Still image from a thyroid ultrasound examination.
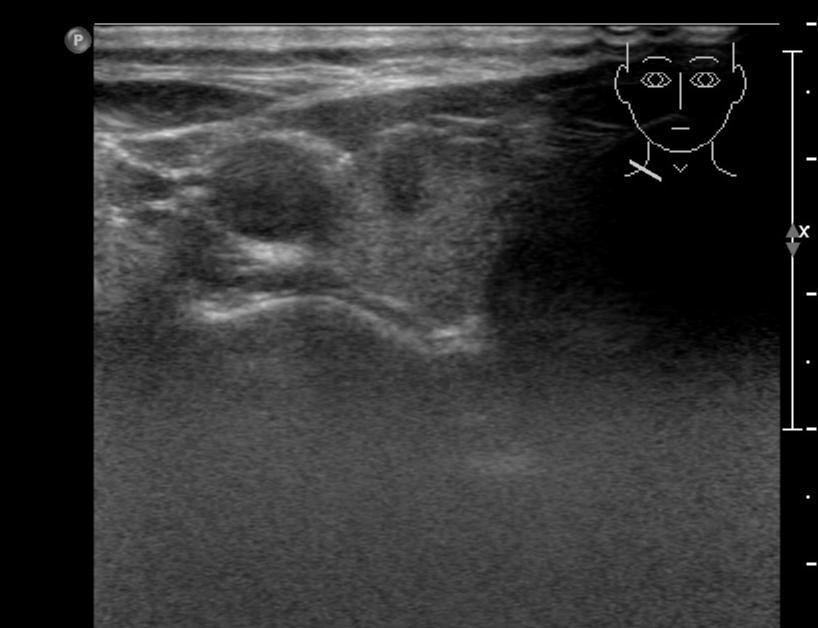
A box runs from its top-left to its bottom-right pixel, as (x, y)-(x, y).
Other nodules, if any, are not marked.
Location: (371, 129)-(432, 228)
Pathology: malignant